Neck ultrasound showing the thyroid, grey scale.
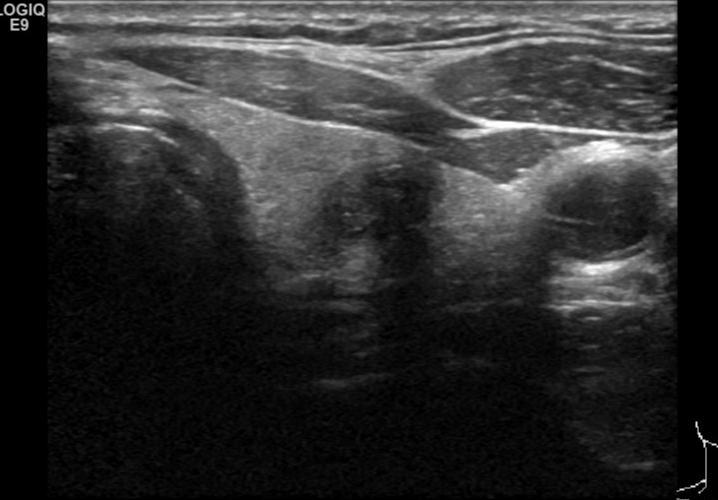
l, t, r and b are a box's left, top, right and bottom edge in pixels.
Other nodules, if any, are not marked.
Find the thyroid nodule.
(l=316, t=143, r=457, b=250)
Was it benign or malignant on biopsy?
Malignant.